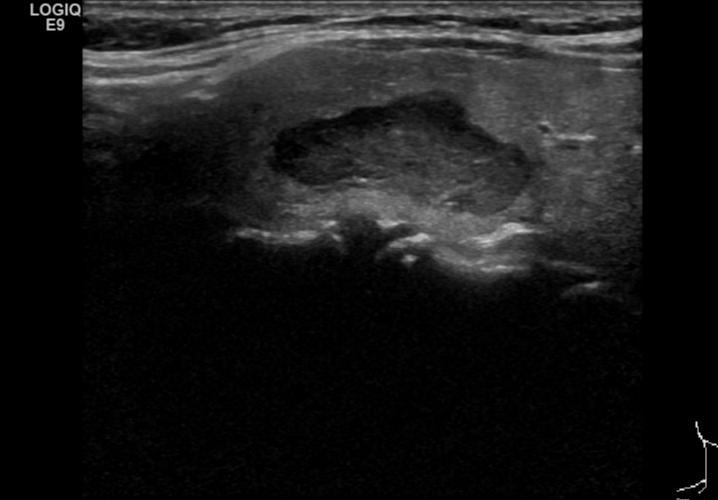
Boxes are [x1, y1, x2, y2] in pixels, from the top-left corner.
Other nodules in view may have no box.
Grey-scale thyroid ultrasound image.
nodule box: [269, 82, 542, 228]
biopsy: malignant